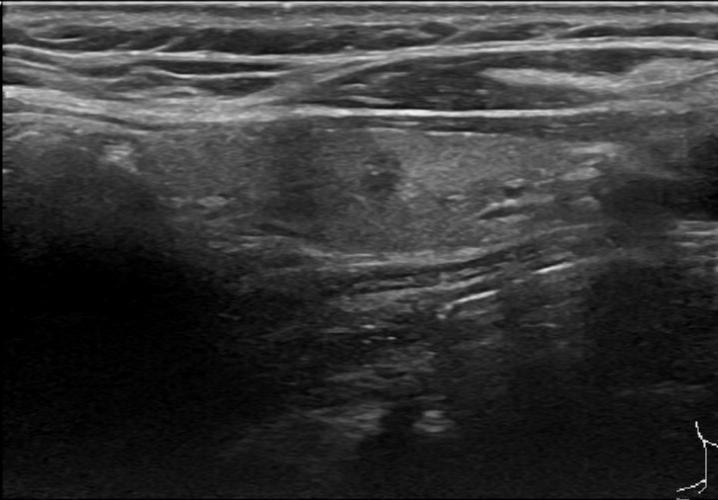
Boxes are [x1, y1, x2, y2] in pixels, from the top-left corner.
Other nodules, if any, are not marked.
Neck ultrasound showing the thyroid, grey scale.
{"nodules": [{"box": [354, 142, 409, 216]}], "biopsy": "benign"}